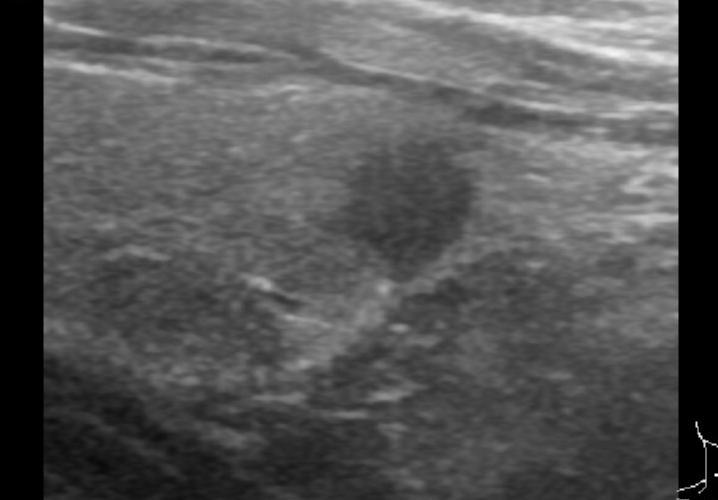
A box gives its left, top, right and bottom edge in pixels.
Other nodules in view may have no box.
This is a B-mode ultrasound image of the thyroid gland.
Biopsy-proven malignant nodule at [320, 117, 480, 296].